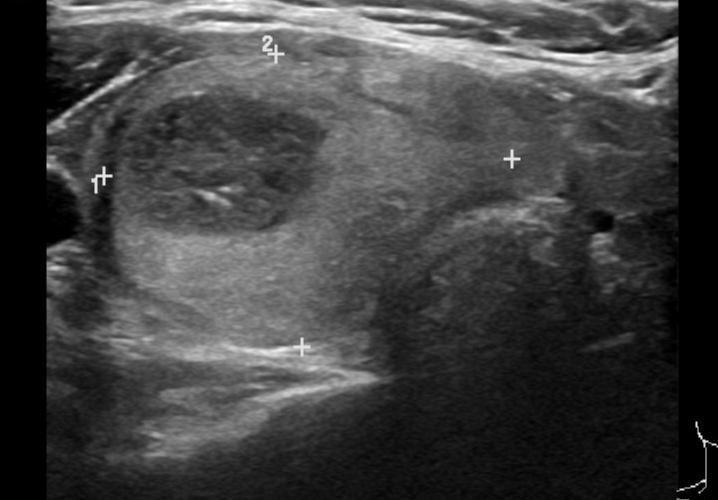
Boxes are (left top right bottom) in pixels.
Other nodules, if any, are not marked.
B-mode thyroid ultrasound.
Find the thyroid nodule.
The nodule is at (106 69 507 344).
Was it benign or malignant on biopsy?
It was benign on biopsy.